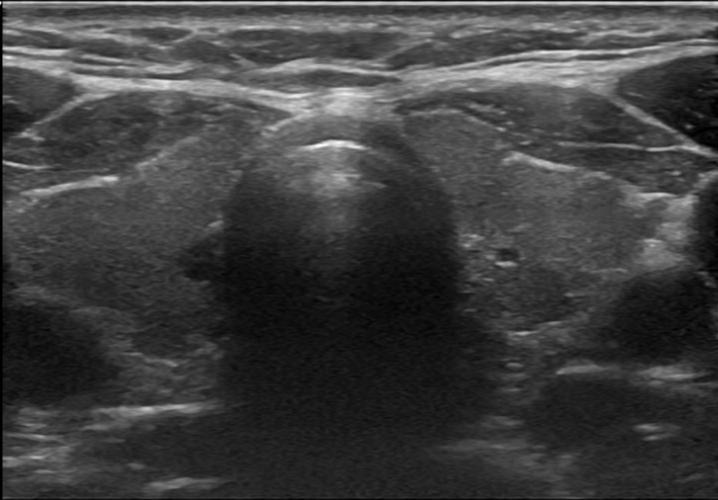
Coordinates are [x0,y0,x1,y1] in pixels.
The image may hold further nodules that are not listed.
Neck ultrasound showing the thyroid, grey scale.
Malignant nodule (biopsy-confirmed): [172,218,222,290]. Its width is under a tenth of the image's.